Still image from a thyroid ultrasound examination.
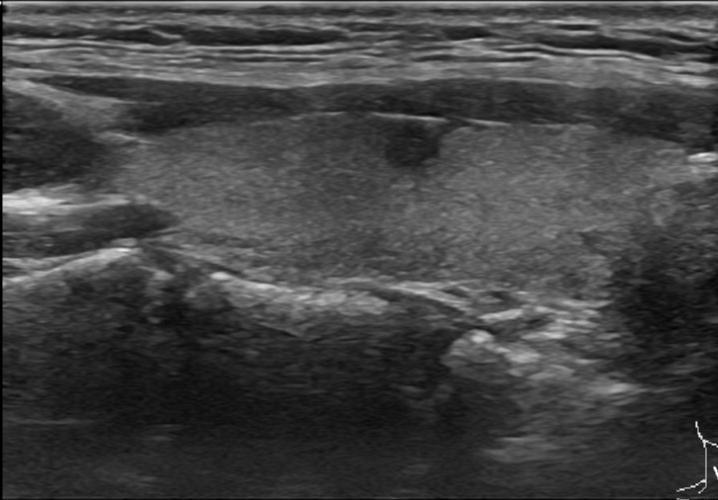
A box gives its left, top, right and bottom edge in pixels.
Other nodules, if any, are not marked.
{"nodules": [{"box": [376, 107, 454, 180]}], "biopsy": "malignant"}